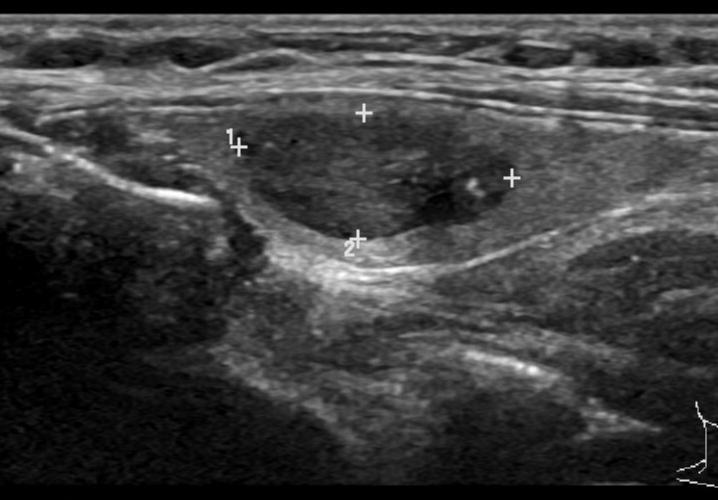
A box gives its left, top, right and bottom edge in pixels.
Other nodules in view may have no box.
B-mode thyroid ultrasound.
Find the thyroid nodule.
The nodule is at [247, 108, 512, 240].
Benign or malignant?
Malignant.